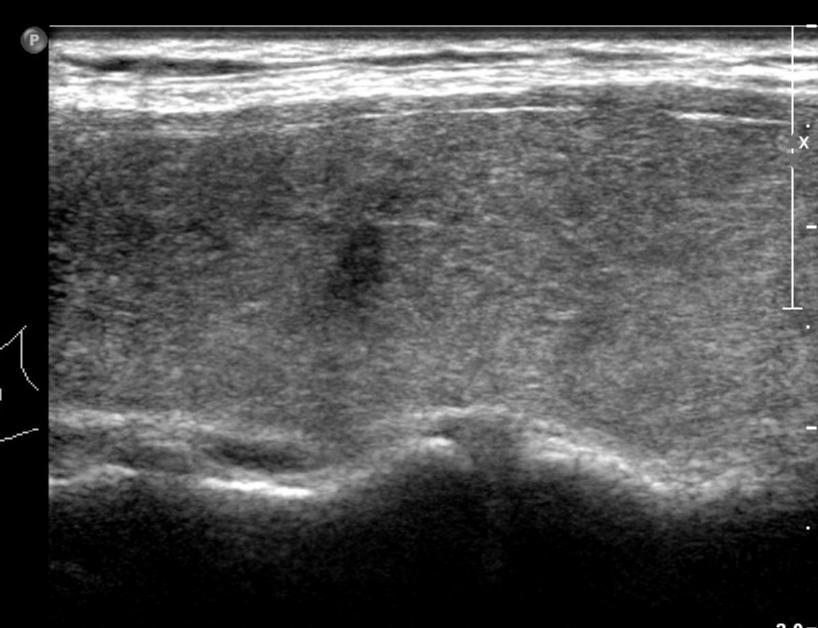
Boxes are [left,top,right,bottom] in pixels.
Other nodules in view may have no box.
This is a B-mode ultrasound image of the thyroid gland.
At [330,217,393,301] there is a thyroid nodule that proved malignant on biopsy.